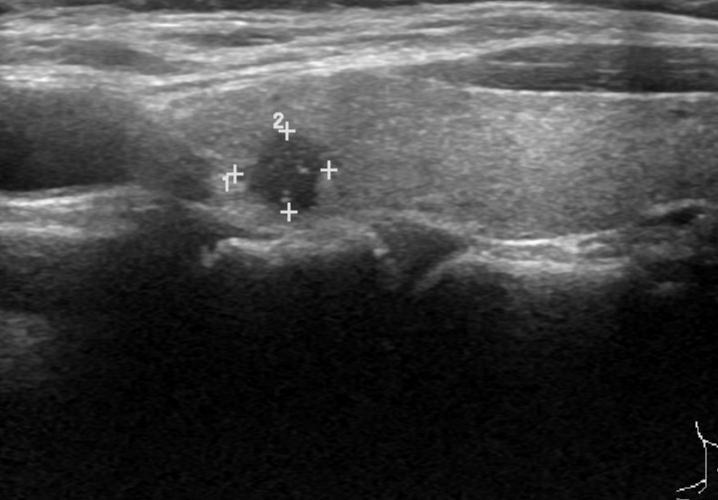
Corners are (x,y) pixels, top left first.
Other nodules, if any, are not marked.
Still image from a thyroid ultrasound examination.
Findings: A thyroid nodule occupies (244,131) to (325,211). It spans about an eighth of the image width.
Pathology: Malignant nodule.